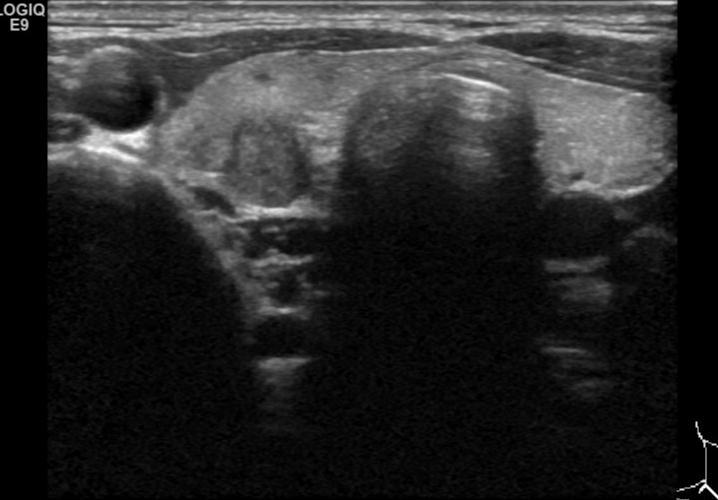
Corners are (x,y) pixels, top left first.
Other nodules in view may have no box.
Ultrasound of the thyroid gland, two-dimensional grey-scale view.
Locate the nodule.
The nodule is at (219,106) to (315,219).
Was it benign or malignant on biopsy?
It was malignant on biopsy.